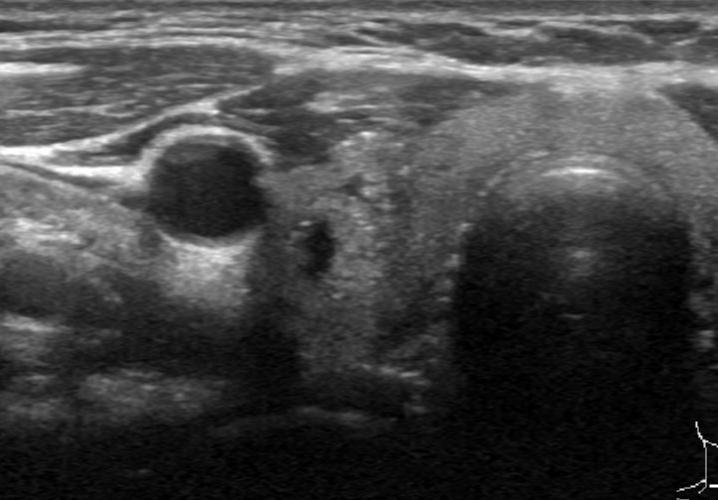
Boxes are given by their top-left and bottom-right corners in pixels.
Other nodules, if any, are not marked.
Thyroid sonogram, B-mode.
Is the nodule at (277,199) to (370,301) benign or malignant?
It was malignant on biopsy.